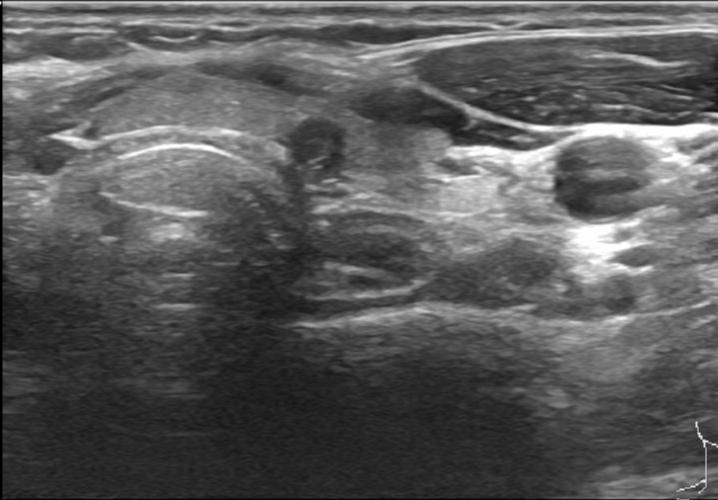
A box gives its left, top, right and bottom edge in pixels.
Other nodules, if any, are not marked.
Thyroid sonogram, B-mode.
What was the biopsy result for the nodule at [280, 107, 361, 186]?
Malignant.